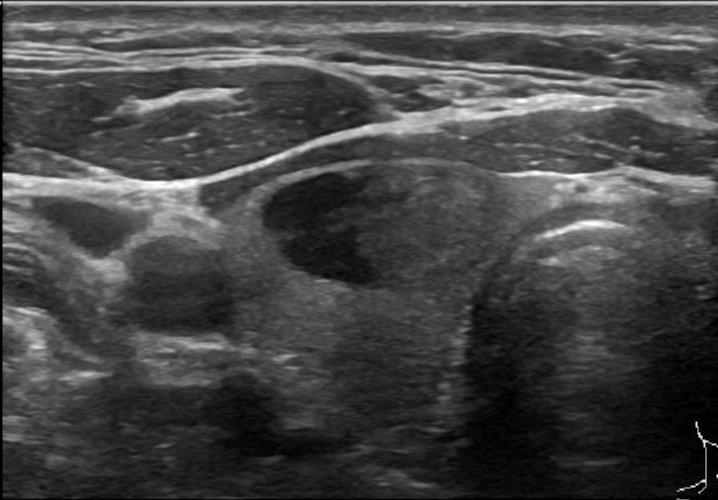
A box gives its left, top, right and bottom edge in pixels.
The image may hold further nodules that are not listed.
B-mode ultrasound of the thyroid.
Benign nodule (biopsy-confirmed): [256, 156, 510, 292].